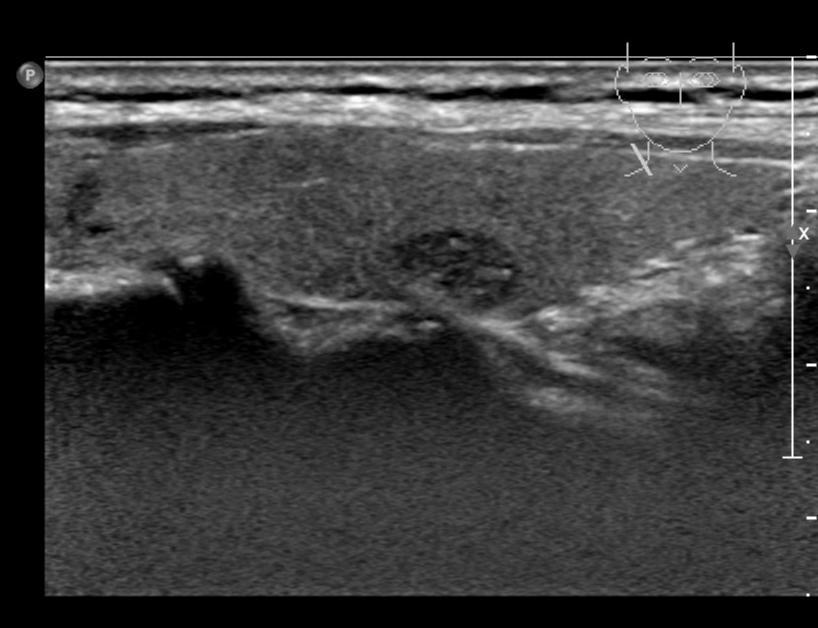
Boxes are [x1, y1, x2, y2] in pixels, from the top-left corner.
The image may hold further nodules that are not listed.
Ultrasound of the thyroid gland, two-dimensional grey-scale view.
A benign thyroid nodule, confirmed by biopsy, at [390, 214, 531, 320]. Its width is about a sixth of the image's.